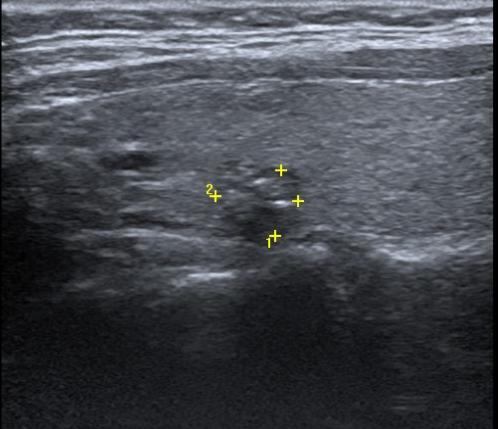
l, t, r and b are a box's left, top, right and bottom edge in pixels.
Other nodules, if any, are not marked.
This is a B-mode ultrasound image of the thyroid gland.
Thyroid nodule at (l=219, t=168, r=292, b=239). Biopsy showed it to be malignant.